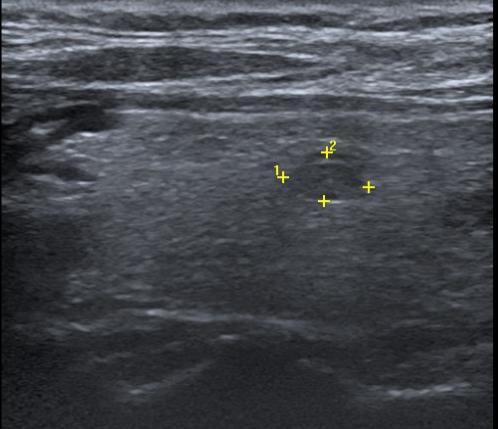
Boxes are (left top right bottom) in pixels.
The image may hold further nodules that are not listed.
Neck ultrasound showing the thyroid, grey scale.
Finding: Thyroid nodule at (286 153 365 203).
Outcome: Benign nodule.